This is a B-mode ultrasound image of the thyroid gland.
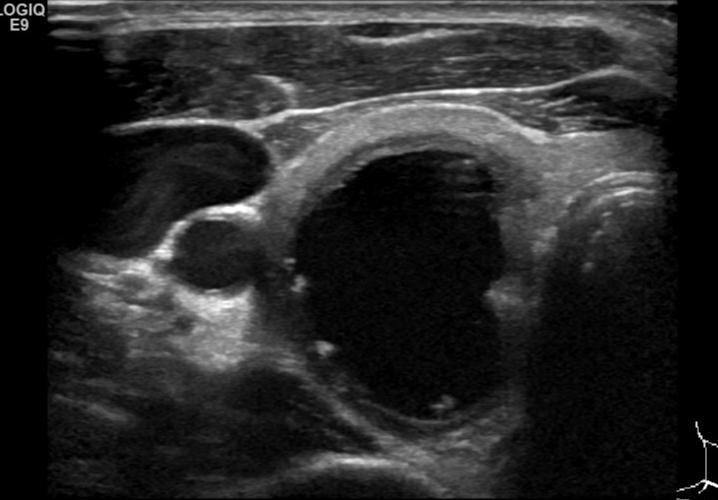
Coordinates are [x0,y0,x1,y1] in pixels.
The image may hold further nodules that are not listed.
{"nodules": [{"box": [292,122,530,440]}], "biopsy": "benign"}